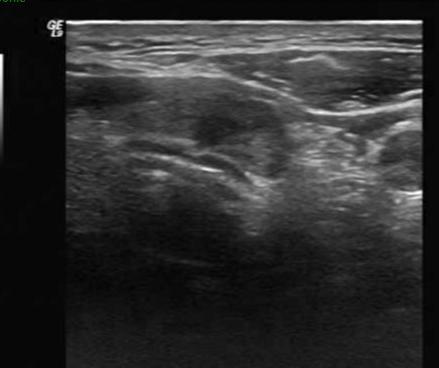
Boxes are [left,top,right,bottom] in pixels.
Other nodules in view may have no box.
Ultrasound of the thyroid gland, two-dimensional grey-scale view.
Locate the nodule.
[187,84,292,192]
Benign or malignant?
Biopsy showed a malignant nodule.